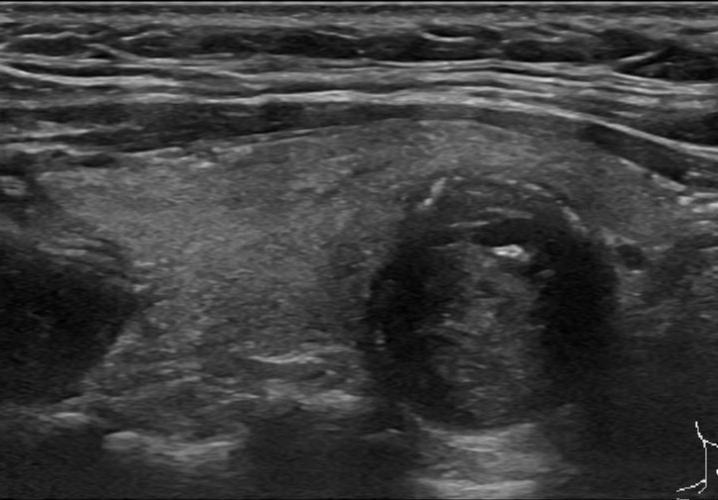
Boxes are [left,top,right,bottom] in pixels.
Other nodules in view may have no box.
This is a B-mode ultrasound image of the thyroid gland.
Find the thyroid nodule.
At [352,143,629,448].
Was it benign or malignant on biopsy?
Malignant.